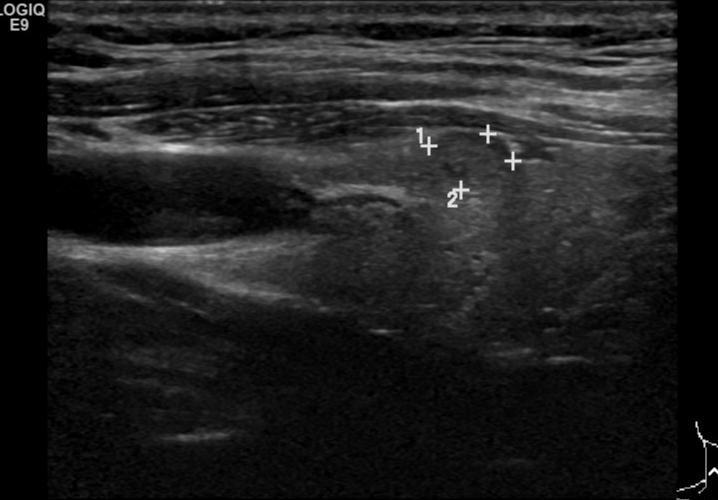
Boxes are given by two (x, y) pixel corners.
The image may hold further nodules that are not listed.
B-mode ultrasound of the thyroid.
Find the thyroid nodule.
At (432, 130)-(509, 185).
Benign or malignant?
It was benign on biopsy.